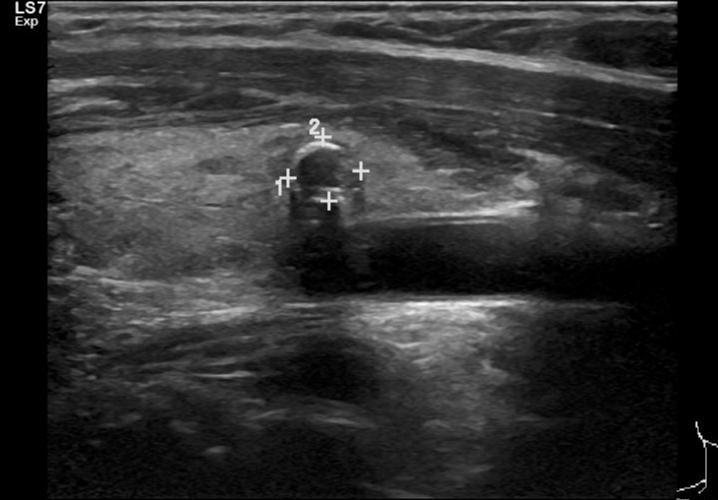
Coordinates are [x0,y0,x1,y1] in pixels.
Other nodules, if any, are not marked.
Still image from a thyroid ultrasound examination.
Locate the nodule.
At [289,135,352,191].
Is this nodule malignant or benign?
Benign.